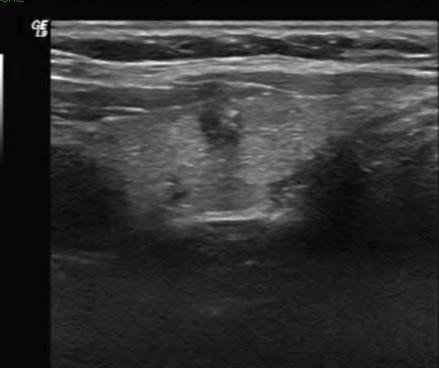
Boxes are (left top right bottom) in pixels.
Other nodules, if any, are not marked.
Ultrasound of the thyroid gland, two-dimensional grey-scale view.
At (191 87 249 153) there is a thyroid nodule that proved malignant on biopsy.